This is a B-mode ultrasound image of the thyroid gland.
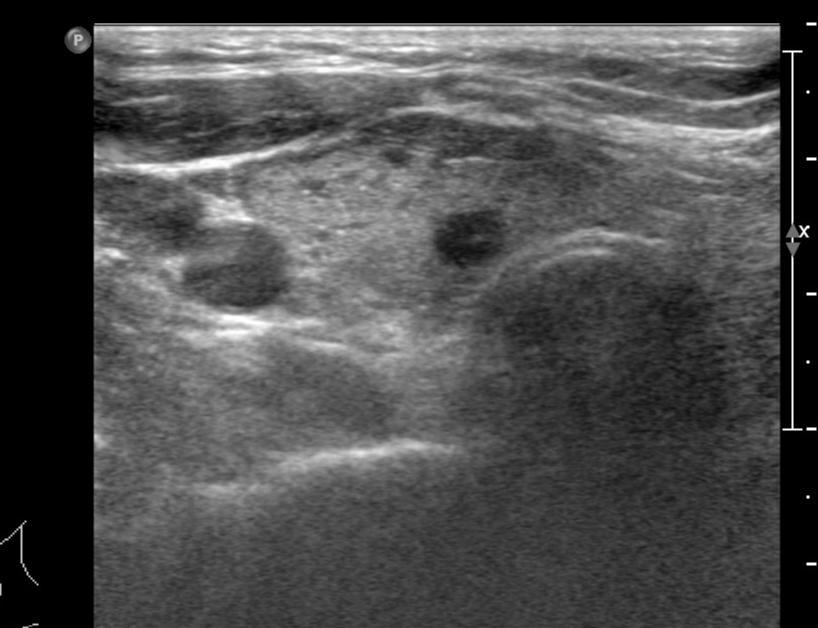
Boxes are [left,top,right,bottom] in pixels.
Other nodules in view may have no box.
{"nodules": [{"box": [430,203,519,281]}], "biopsy": "benign"}